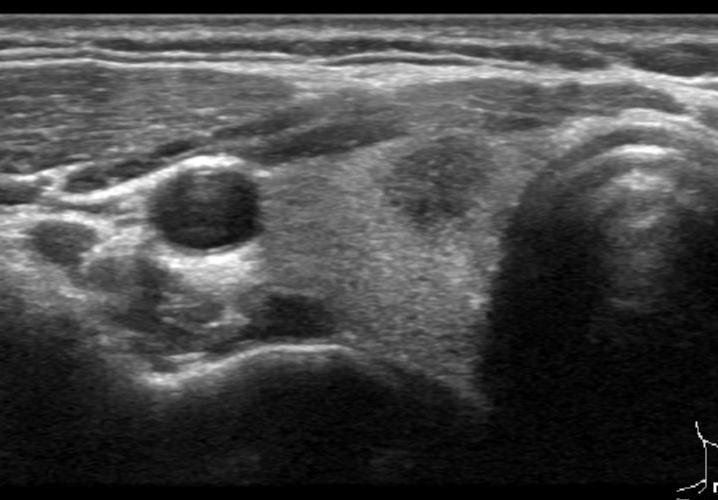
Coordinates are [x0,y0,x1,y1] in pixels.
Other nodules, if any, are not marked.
Neck ultrasound showing the thyroid, grey scale.
Malignant nodule (biopsy-confirmed): [374,131,498,234].